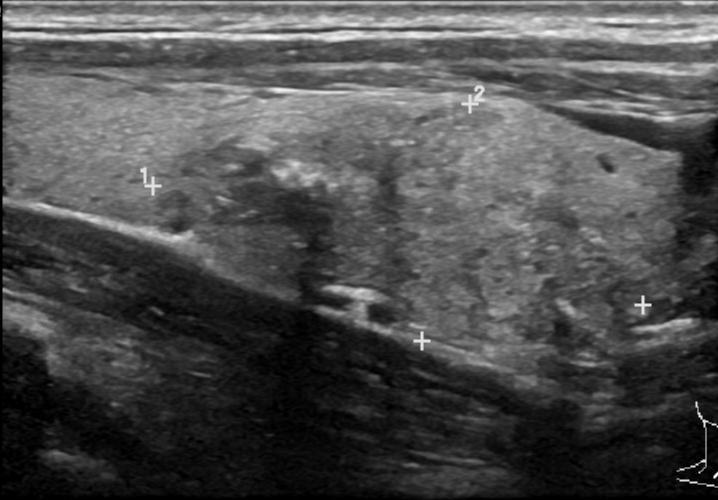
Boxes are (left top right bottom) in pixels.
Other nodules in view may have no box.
Neck ultrasound showing the thyroid, grey scale.
Benign nodule (biopsy-confirmed): (151 87 640 335).